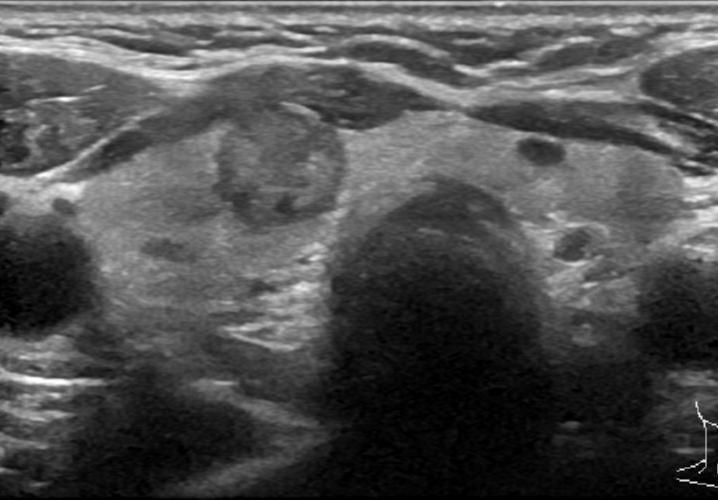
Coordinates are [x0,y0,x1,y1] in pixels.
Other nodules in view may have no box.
Neck ultrasound showing the thyroid, grey scale.
{"nodules": [{"box": [196,89,357,235]}], "biopsy": "malignant"}